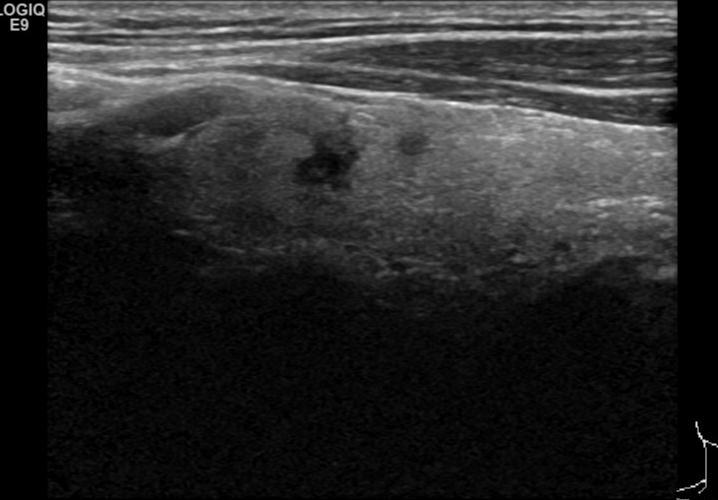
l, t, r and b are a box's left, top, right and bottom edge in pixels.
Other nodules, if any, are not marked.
Thyroid sonogram, B-mode.
A malignant thyroid nodule, confirmed by biopsy, at (l=285, t=115, r=370, b=199). Its width is about an eighth of the image's.